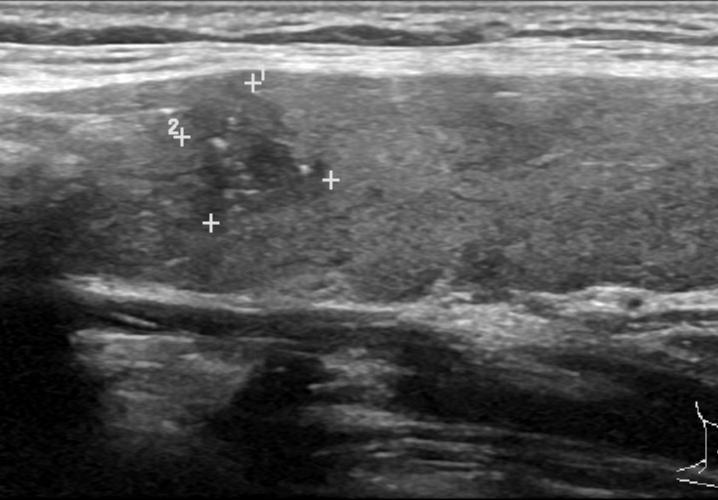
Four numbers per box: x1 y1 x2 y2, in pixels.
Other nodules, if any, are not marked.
Thyroid sonogram, B-mode.
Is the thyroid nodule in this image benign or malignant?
Biopsy showed a malignant nodule.
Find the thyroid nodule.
(177 87 317 213)